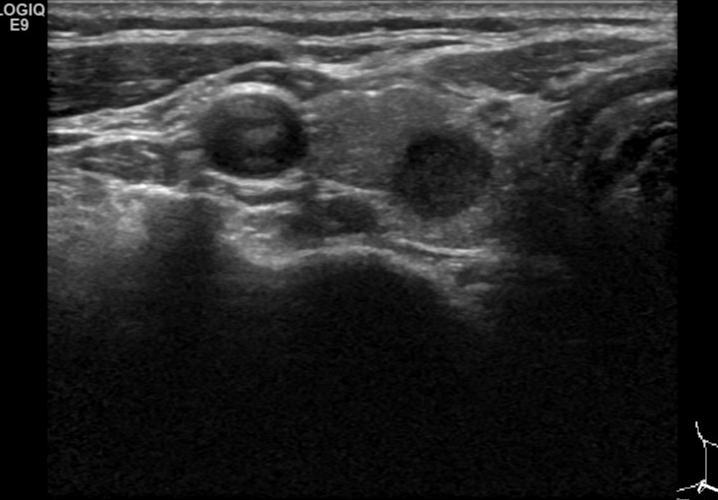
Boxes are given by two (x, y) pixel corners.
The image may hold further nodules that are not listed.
This is a B-mode ultrasound image of the thyroid gland.
nodule box: (384, 117)-(489, 226)
biopsy: malignant